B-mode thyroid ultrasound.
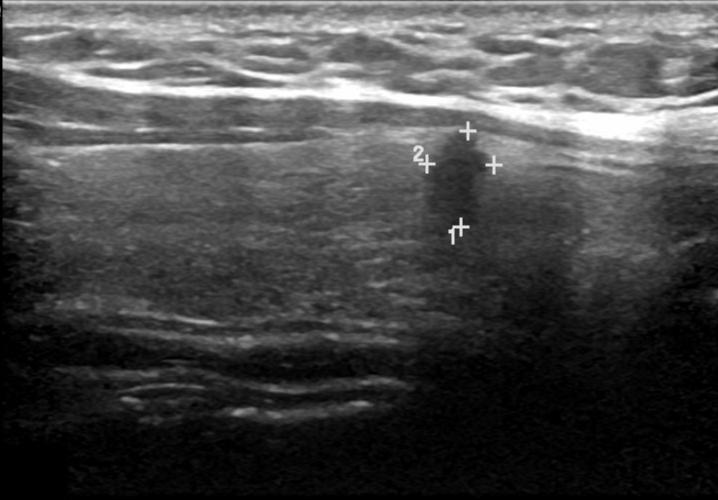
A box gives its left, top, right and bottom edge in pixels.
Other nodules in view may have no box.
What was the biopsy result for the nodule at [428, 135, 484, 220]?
It was malignant on biopsy.